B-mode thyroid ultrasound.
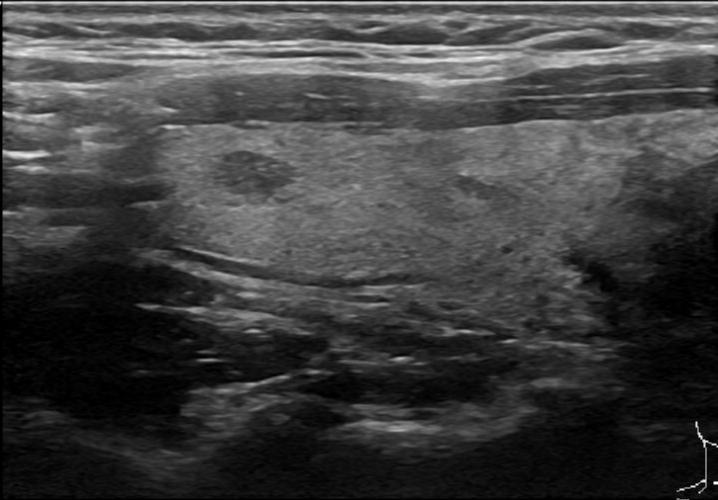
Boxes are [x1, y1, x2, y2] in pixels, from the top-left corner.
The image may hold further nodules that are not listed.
{"nodules": [{"box": [204, 143, 303, 206]}], "biopsy": "benign"}